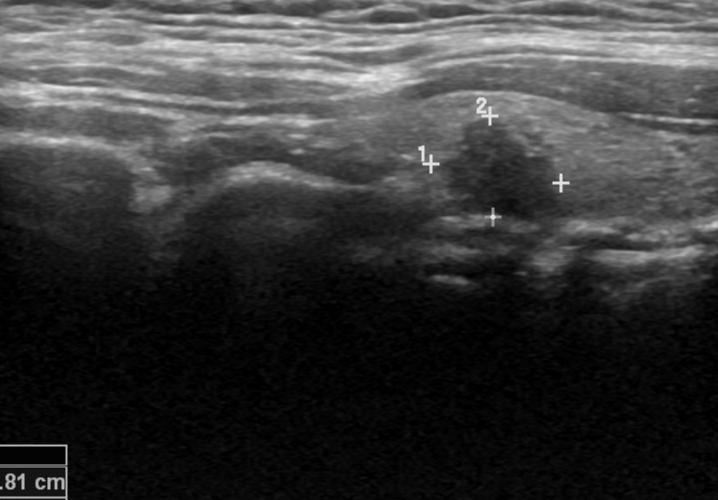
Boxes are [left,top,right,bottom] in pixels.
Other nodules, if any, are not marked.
B-mode thyroid ultrasound.
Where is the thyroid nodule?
At [441,113,553,214].
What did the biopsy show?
Malignant.